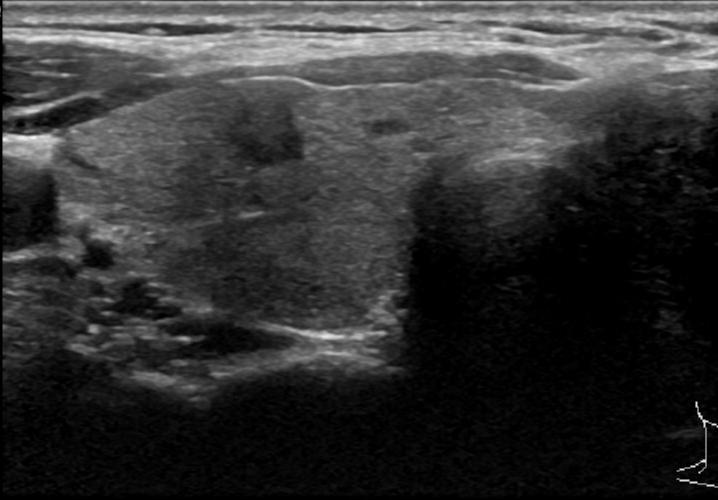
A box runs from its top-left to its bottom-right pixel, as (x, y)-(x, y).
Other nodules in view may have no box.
Grey-scale thyroid ultrasound image.
The nodule is at (220, 91)-(318, 176). It spans about an eighth of the image width. Biopsy showed it to be malignant.